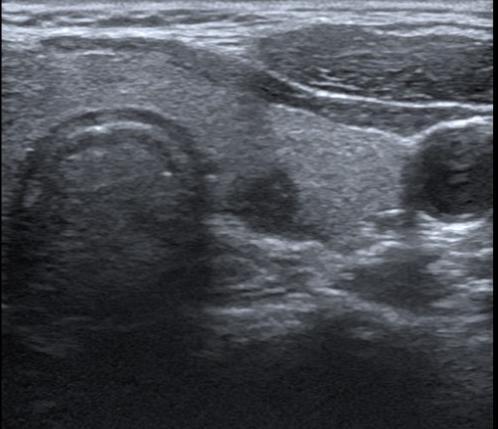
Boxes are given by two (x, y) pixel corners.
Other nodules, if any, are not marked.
Ultrasound of the thyroid gland, two-dimensional grey-scale view.
A thyroid nodule is seen at (222, 164)-(304, 245). It was malignant on biopsy.